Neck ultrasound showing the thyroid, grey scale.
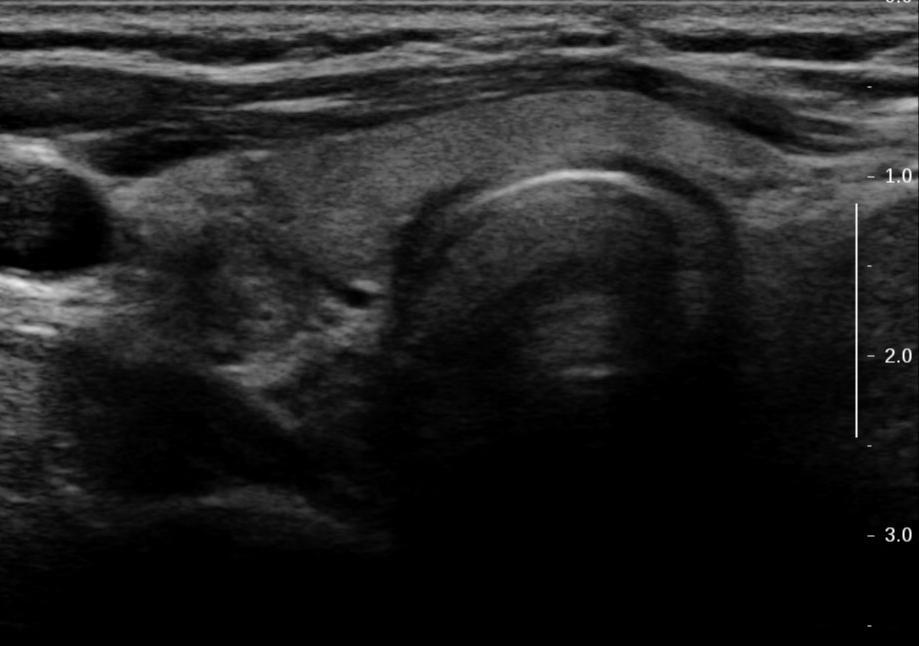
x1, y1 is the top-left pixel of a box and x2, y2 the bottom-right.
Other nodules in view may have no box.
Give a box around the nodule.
At (x1=167 y1=211 x2=324 y2=356).
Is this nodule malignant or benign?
Benign.